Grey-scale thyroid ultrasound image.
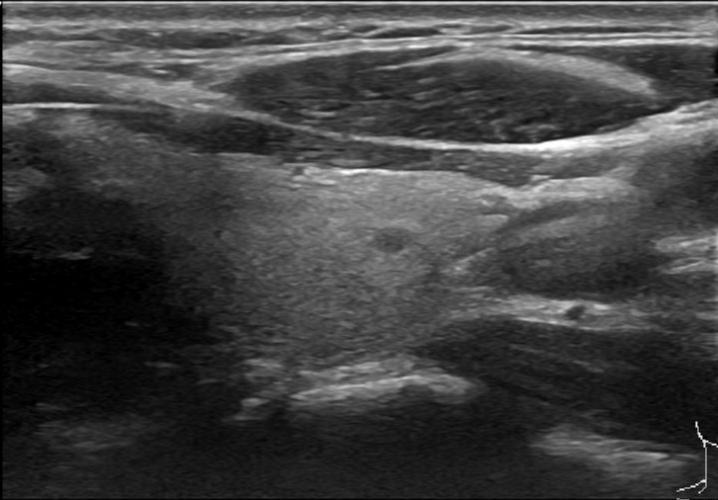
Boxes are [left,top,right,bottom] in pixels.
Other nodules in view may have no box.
At [358,216,418,267] there is a thyroid nodule that proved benign on biopsy. Its width is under a tenth of the image's.